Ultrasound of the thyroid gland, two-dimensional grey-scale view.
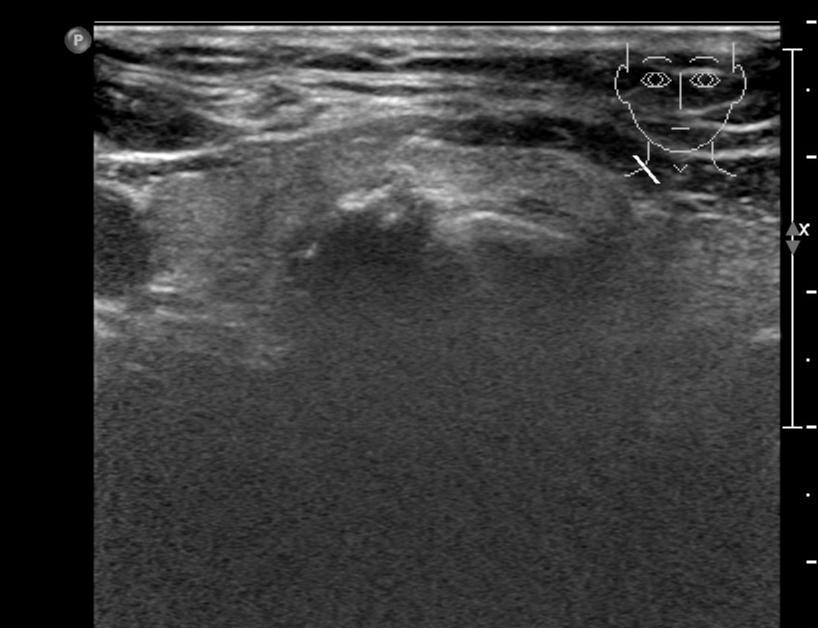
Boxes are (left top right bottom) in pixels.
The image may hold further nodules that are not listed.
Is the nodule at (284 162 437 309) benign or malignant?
Malignant.